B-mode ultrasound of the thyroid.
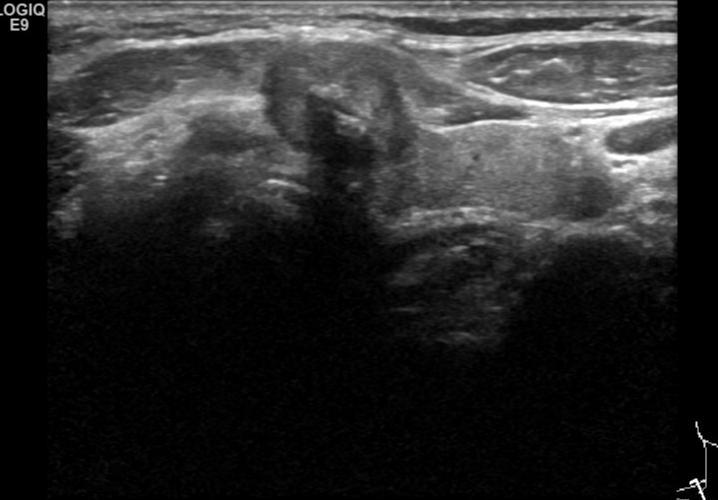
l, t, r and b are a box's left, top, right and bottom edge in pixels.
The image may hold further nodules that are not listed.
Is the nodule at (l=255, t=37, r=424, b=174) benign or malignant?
Malignant.